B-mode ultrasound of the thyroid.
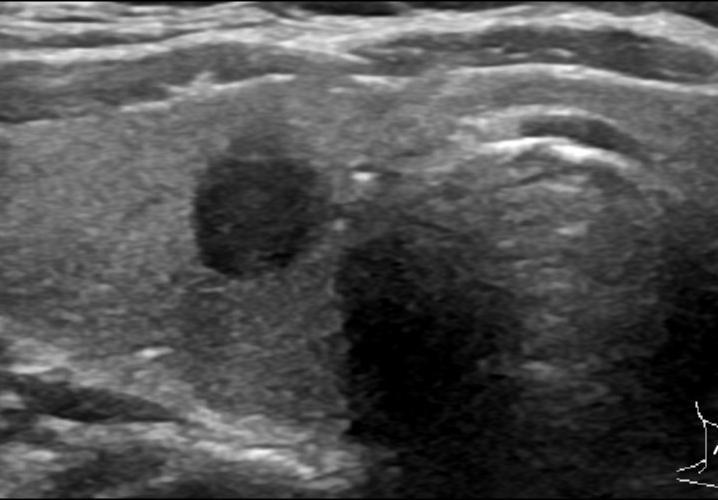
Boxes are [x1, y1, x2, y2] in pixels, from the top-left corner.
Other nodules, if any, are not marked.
{"nodules": [{"box": [183, 129, 336, 280]}], "biopsy": "malignant"}